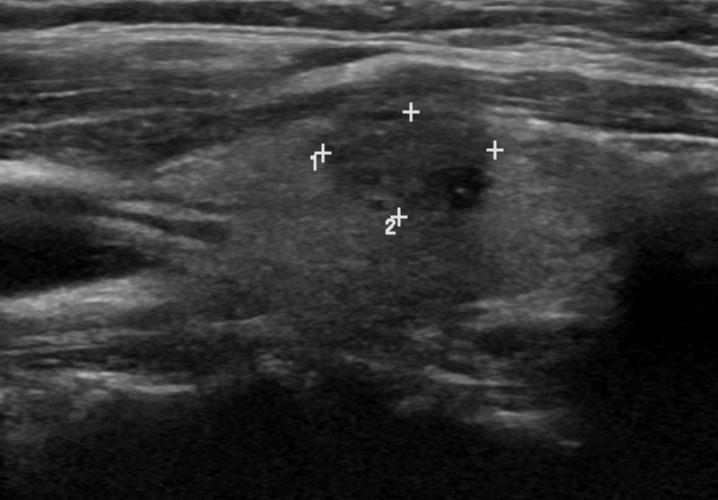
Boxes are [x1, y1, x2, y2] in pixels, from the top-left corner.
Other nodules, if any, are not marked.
Grey-scale thyroid ultrasound image.
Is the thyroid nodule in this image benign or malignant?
Malignant on biopsy.
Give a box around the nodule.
The nodule is at [324, 102, 496, 223].